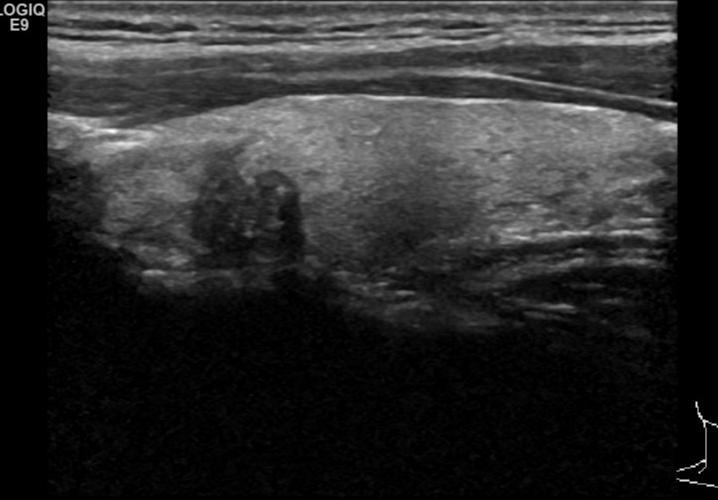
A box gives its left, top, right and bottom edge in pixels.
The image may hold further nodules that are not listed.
Ultrasound of the thyroid gland, two-dimensional grey-scale view.
A nodule lies at [181, 169, 324, 267]. It was malignant on biopsy.